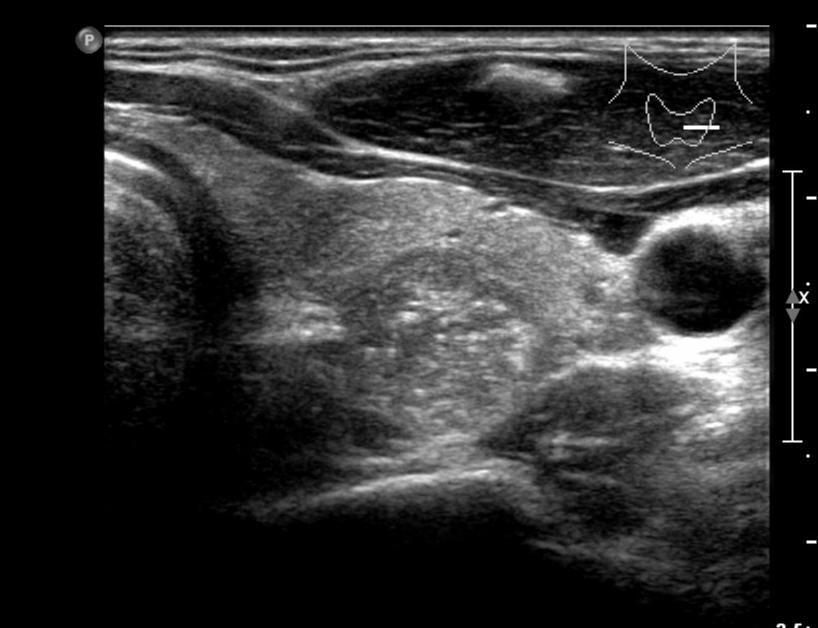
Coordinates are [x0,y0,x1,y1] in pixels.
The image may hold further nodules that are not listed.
B-mode ultrasound of the thyroid.
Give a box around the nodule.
At [327,242,544,444].
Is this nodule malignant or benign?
Malignant.